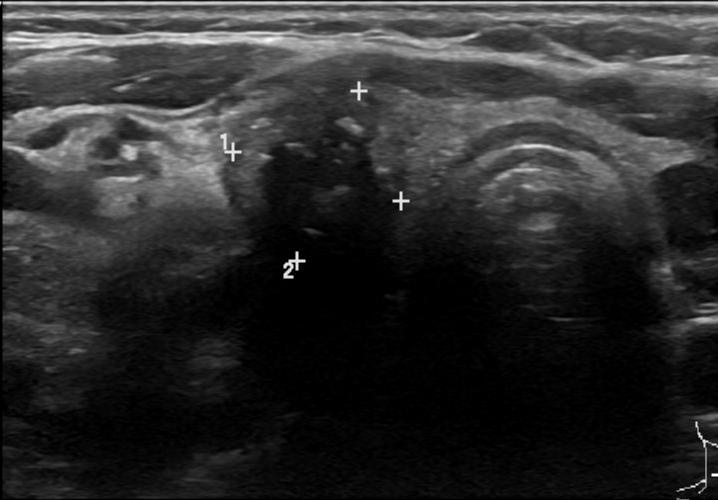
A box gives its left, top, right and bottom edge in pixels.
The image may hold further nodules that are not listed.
Neck ultrasound showing the thyroid, grey scale.
Malignant nodule (biopsy-confirmed): [226, 84, 385, 254].